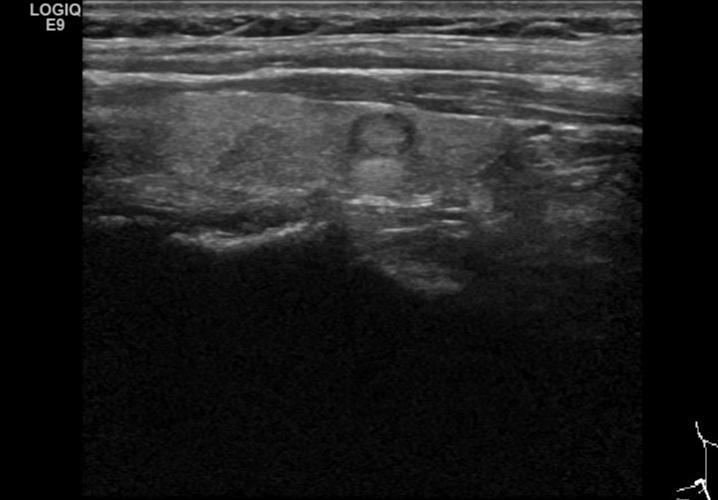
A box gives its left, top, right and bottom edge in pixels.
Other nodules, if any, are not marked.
B-mode thyroid ultrasound.
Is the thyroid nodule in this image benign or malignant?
Biopsy showed a benign nodule.
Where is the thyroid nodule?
At [340, 108, 419, 166].